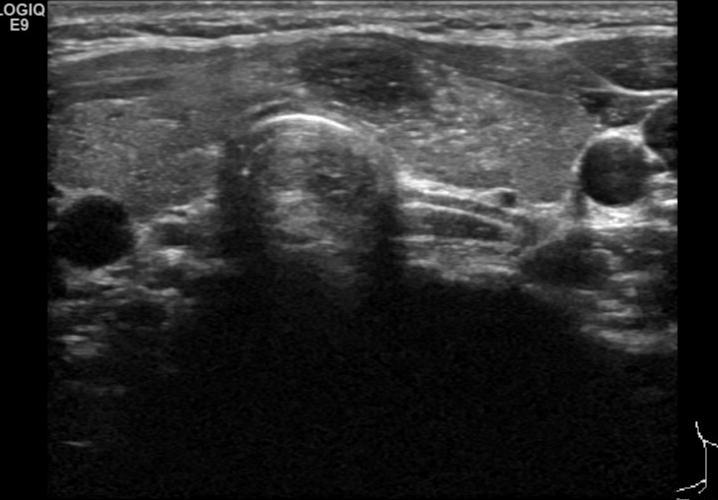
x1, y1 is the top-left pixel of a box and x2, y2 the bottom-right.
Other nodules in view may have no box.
B-mode thyroid ultrasound.
Malignant nodule (biopsy-confirmed): (x1=290 y1=29 x2=533 y2=167). It spans about a third of the image width.